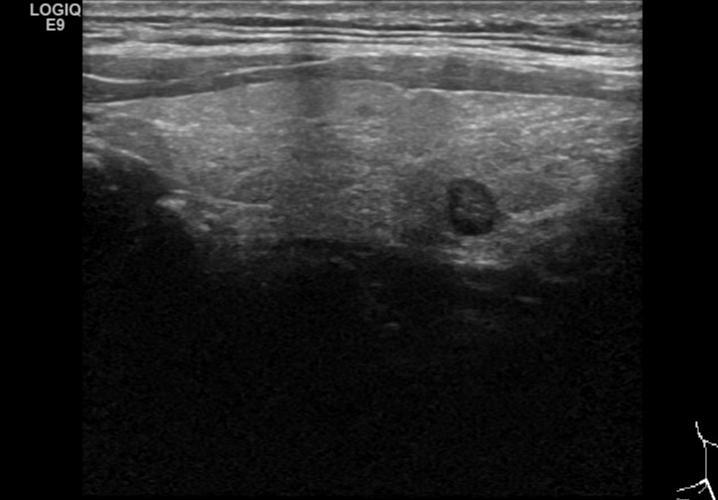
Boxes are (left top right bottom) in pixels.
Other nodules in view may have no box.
B-mode ultrasound of the thyroid.
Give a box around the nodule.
(435 168 509 246)
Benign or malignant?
Malignant on biopsy.